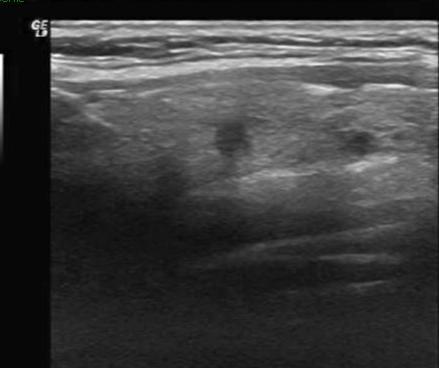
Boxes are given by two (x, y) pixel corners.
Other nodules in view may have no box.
Neck ultrasound showing the thyroid, grey scale.
Biopsy-proven malignant nodule at (207, 110)-(258, 165).